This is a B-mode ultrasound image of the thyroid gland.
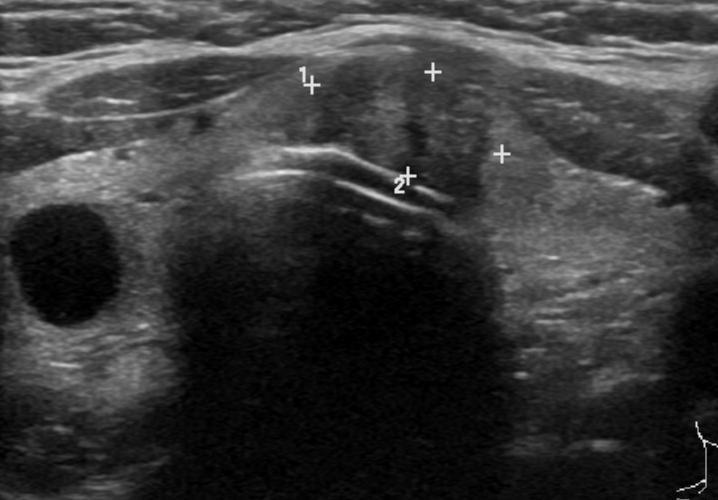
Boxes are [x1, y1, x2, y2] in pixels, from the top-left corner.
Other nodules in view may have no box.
{"nodules": [{"box": [316, 49, 497, 188]}], "biopsy": "malignant"}